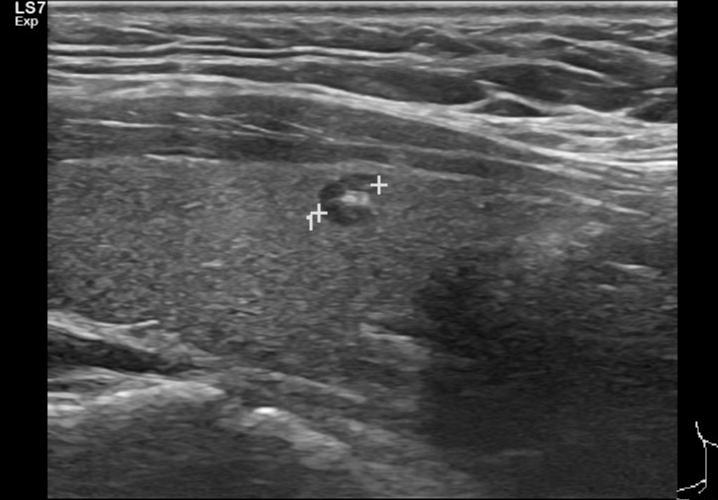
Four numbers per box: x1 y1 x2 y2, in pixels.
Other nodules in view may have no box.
B-mode thyroid ultrasound.
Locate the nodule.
At (319 166 378 226).
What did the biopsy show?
It was malignant on biopsy.